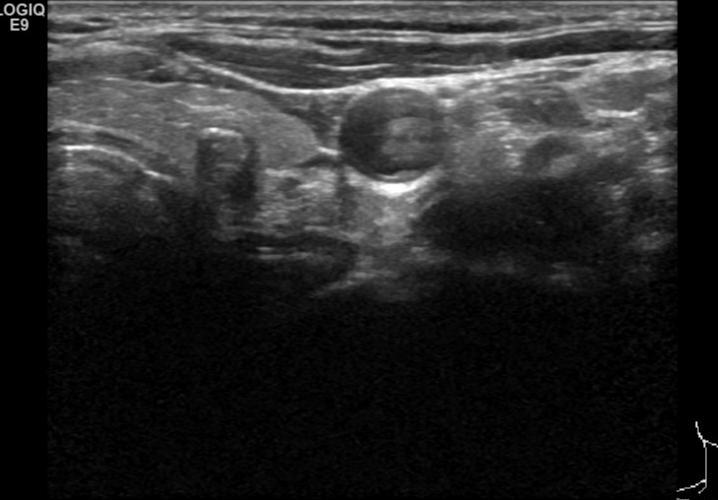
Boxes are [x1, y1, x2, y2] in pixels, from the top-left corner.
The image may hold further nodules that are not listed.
Grey-scale thyroid ultrasound image.
The nodule is at [186, 120, 258, 196]. It spans about a tenth of the image width. The biopsy-confirmed diagnosis is malignant.